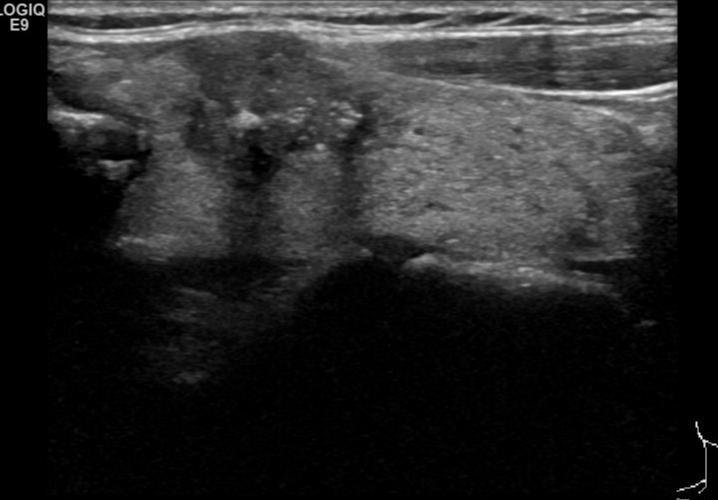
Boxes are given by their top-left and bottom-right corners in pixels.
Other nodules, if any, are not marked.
B-mode ultrasound of the thyroid.
At (164,29) to (378,188) there is a thyroid nodule that proved malignant on biopsy.